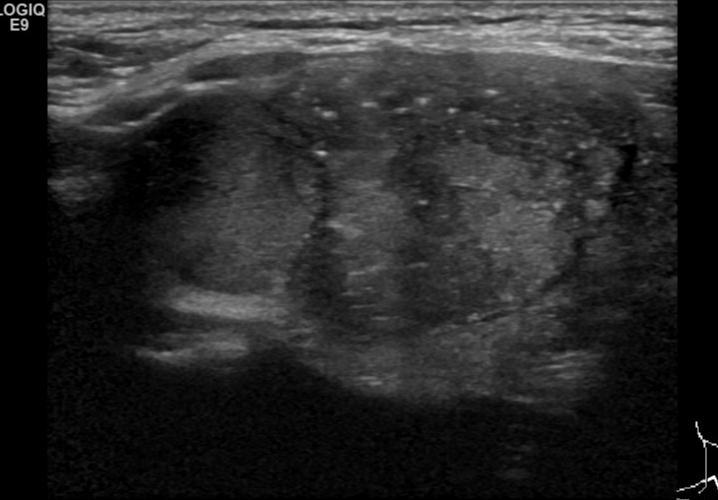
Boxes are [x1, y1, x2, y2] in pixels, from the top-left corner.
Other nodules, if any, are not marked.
Still image from a thyroid ultrasound examination.
biopsy: malignant
nodule box: [126, 61, 615, 336]